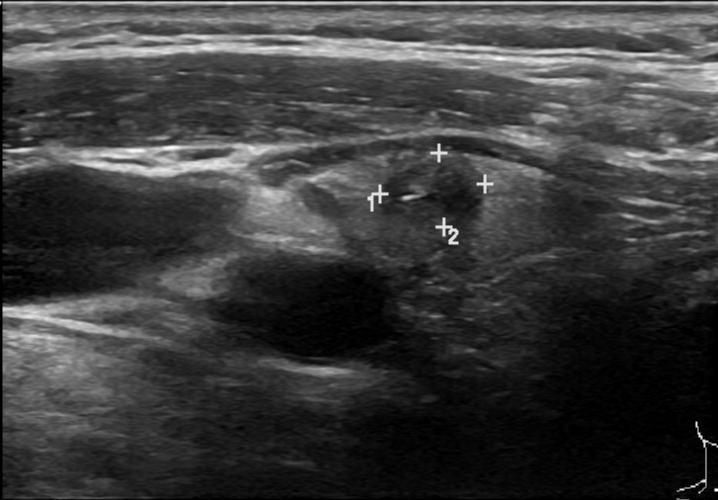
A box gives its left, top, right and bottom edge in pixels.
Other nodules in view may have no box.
Thyroid sonogram, B-mode.
{"nodules": [{"box": [373, 148, 489, 232]}], "biopsy": "malignant"}